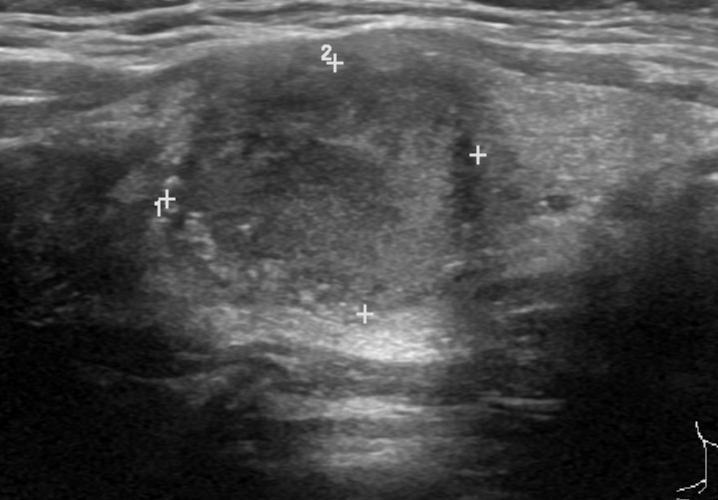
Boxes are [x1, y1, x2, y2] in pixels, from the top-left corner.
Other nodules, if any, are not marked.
B-mode thyroid ultrasound.
Ultrasound: A thyroid nodule is seen at [170, 49, 487, 319].
Biopsy: Malignant.